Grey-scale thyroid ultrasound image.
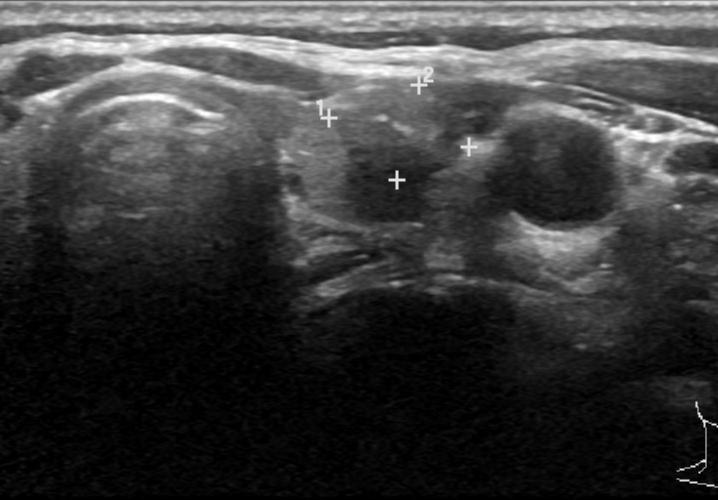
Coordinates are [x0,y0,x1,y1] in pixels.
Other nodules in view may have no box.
The nodule is at [331,77,465,173]. Its width is about a fifth of the image's. Biopsy result: malignant.